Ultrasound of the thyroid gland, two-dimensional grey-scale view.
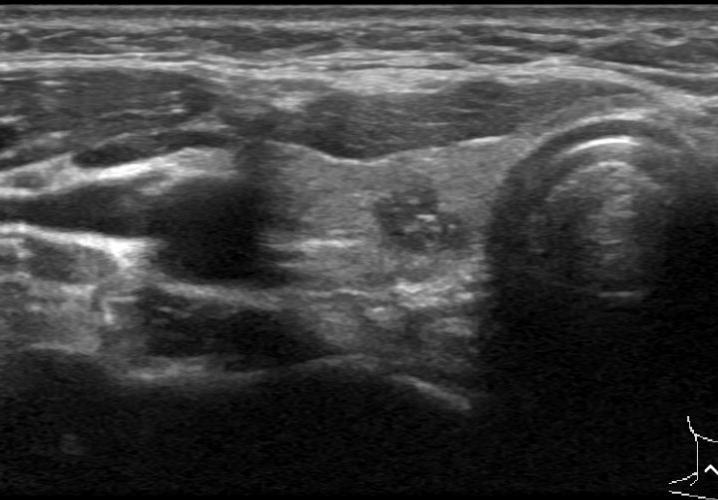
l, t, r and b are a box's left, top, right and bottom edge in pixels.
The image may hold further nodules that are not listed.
Biopsy-proven malignant nodule at (l=363, t=172, r=470, b=268).